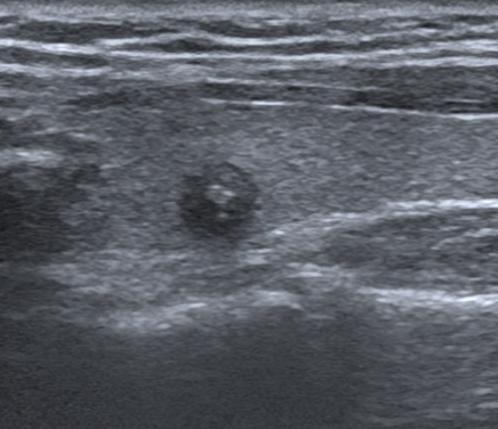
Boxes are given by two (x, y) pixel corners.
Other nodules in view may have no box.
This is a B-mode ultrasound image of the thyroid gland.
A malignant thyroid nodule, confirmed by biopsy, at (174, 154)-(261, 243). Its width is about a sixth of the image's.